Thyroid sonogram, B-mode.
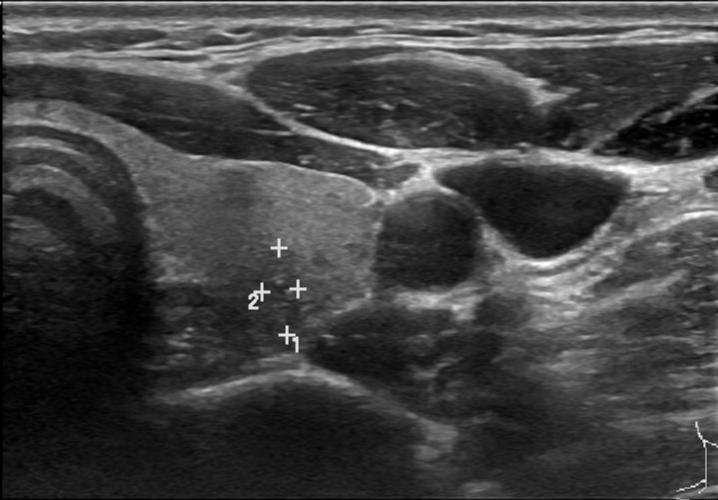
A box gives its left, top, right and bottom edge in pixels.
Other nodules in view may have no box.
Findings: A thyroid nodule occupies [260, 255, 299, 332].
Pathology: Malignant nodule.